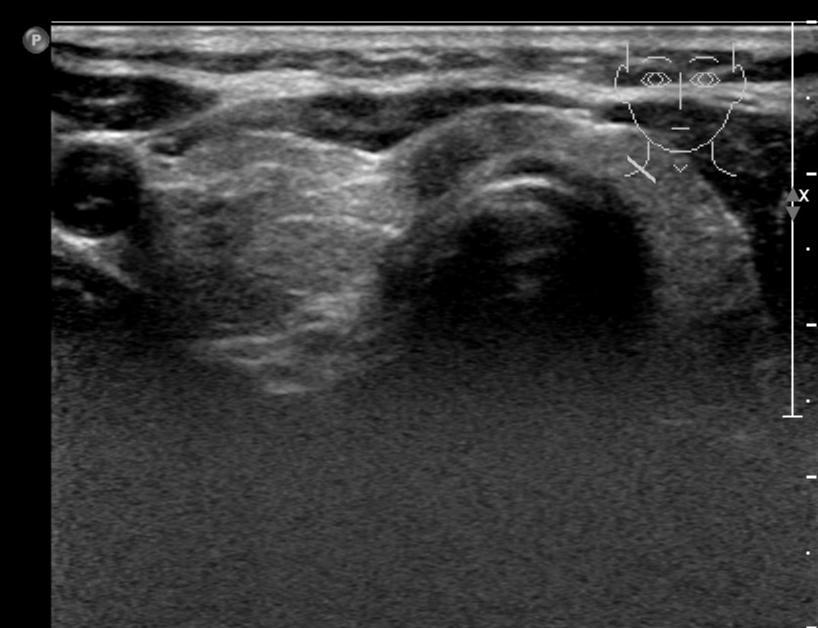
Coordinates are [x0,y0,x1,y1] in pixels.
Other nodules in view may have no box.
Ultrasound of the thyroid gland, two-dimensional grey-scale view.
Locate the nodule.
[404,117,496,210]
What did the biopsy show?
Malignant.